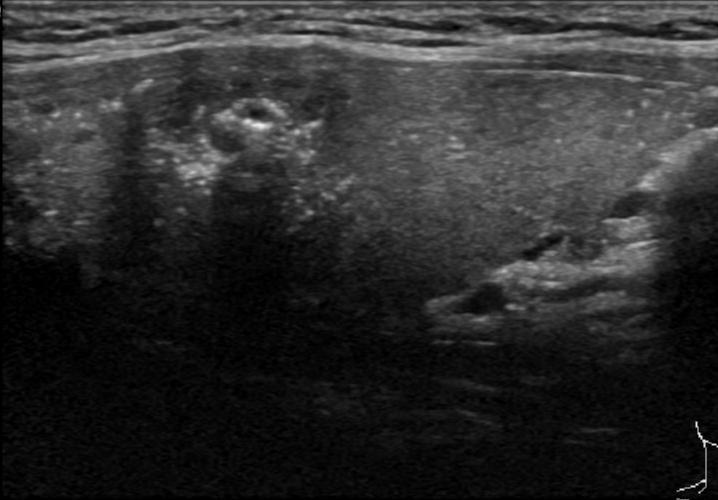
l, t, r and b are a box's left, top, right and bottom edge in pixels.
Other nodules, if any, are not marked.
Still image from a thyroid ultrasound examination.
Finding: A nodule lies at (l=114, t=58, r=366, b=240). Its width is about a third of the image's.
Outcome: Malignant.